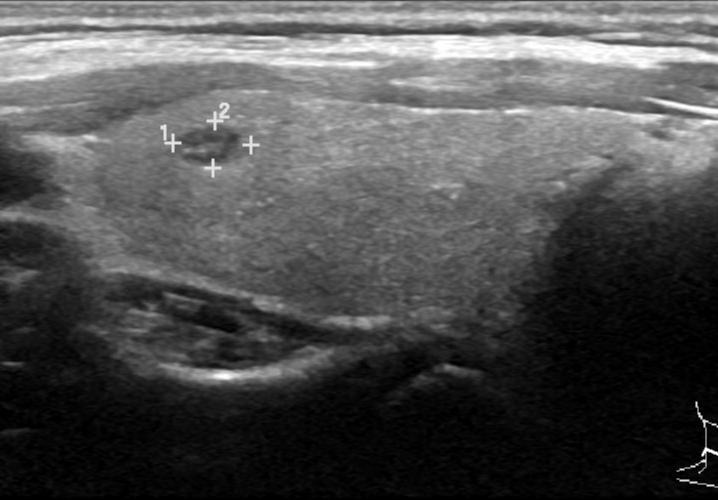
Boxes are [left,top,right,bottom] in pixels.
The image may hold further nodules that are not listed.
B-mode ultrasound of the thyroid.
A benign thyroid nodule, confirmed by biopsy, at [175,123,240,161]. Its width is about a tenth of the image's.